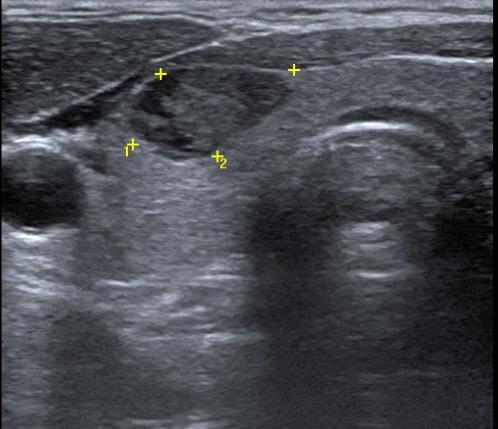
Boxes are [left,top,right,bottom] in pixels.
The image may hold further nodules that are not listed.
Grey-scale thyroid ultrasound image.
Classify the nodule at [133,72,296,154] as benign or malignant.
It was benign on biopsy.